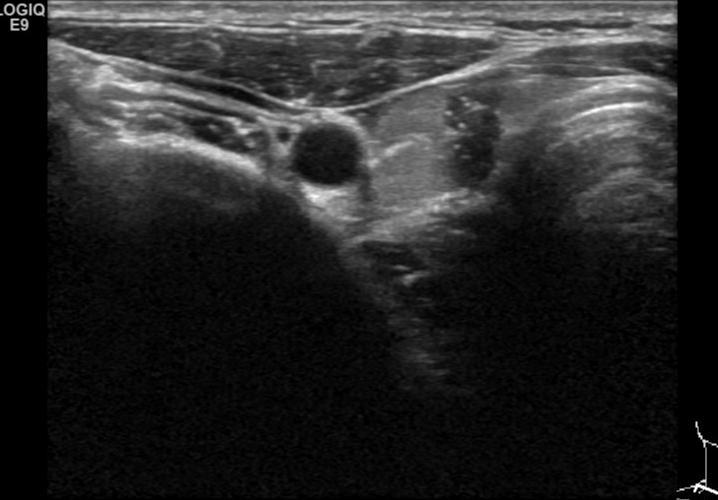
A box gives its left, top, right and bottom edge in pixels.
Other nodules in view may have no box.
B-mode thyroid ultrasound.
Malignant nodule (biopsy-confirmed): [433, 79, 519, 196].